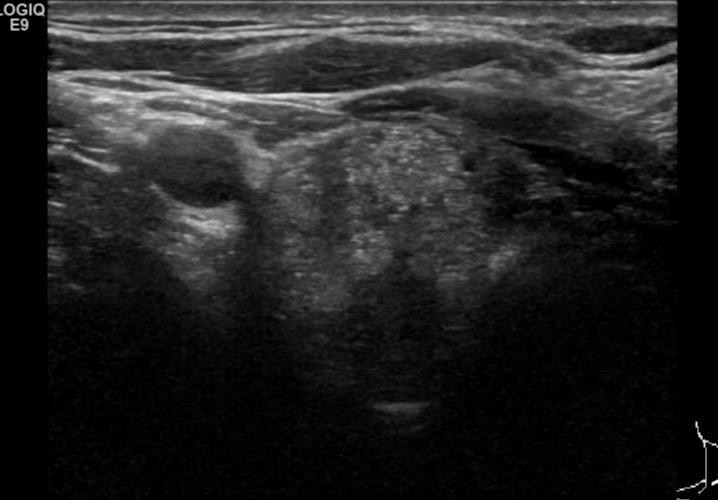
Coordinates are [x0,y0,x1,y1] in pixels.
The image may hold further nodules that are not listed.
Grey-scale thyroid ultrasound image.
A thyroid nodule is seen at [255,115,505,267]. Biopsy showed it to be benign.